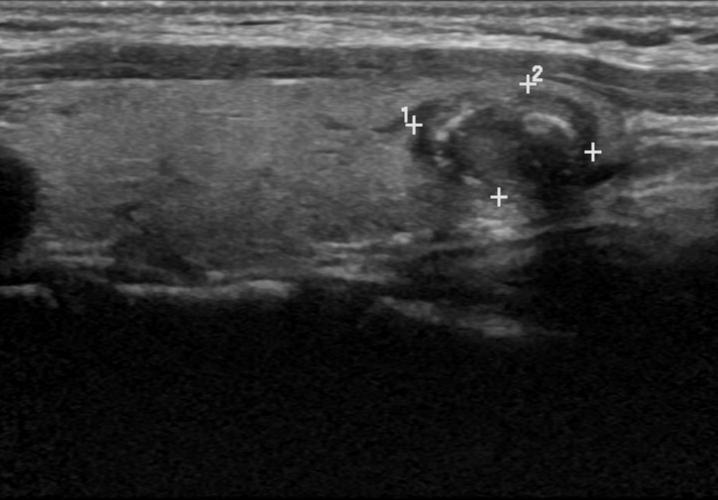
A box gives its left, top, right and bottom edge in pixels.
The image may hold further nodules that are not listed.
This is a B-mode ultrasound image of the thyroid gland.
Pathology: benign
Location: [421, 79, 594, 196]